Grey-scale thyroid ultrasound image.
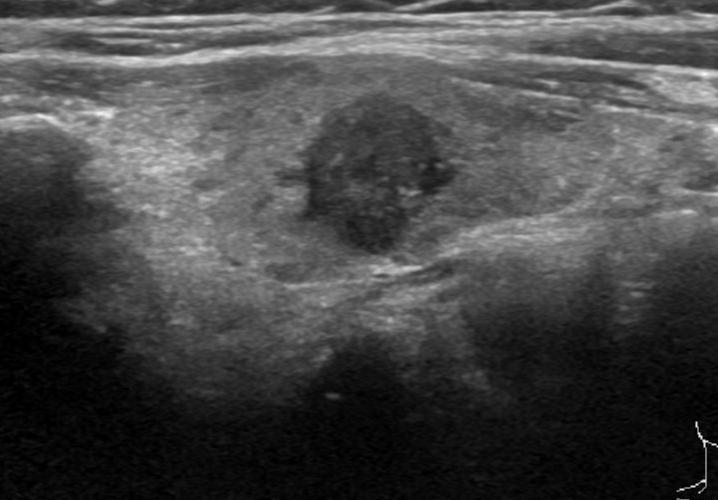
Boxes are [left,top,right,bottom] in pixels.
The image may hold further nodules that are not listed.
Ultrasound: A nodule lies at [280,85,465,262].
Biopsy: Malignant.